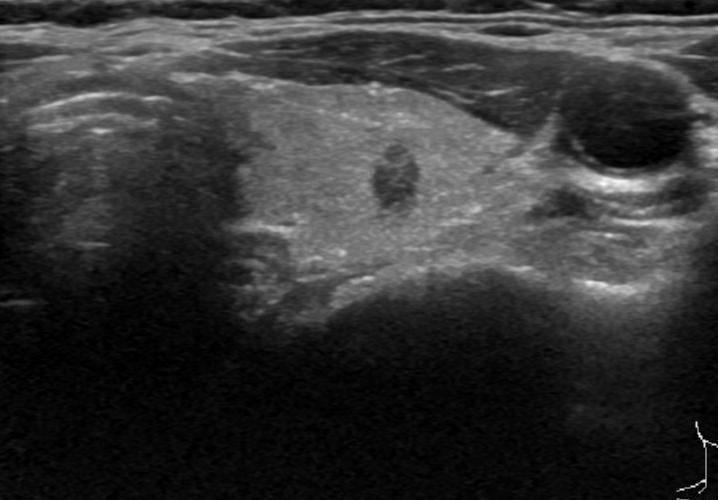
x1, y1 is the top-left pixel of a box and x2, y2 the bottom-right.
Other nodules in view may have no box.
B-mode ultrasound of the thyroid.
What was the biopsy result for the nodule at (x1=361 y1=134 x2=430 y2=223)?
Malignant.